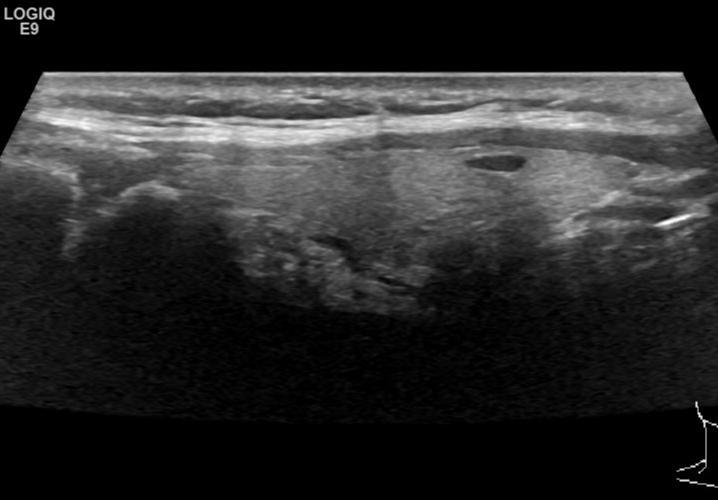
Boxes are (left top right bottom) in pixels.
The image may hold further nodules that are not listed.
Thyroid sonogram, B-mode.
A thyroid nodule is seen at (464 146 532 184). Biopsy result: benign.